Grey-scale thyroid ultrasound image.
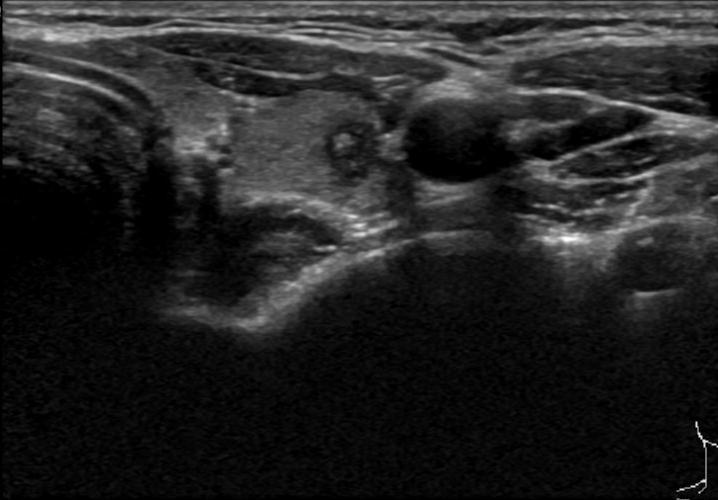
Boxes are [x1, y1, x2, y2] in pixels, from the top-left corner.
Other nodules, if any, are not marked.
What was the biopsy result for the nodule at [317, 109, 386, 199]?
Biopsy showed a malignant nodule.